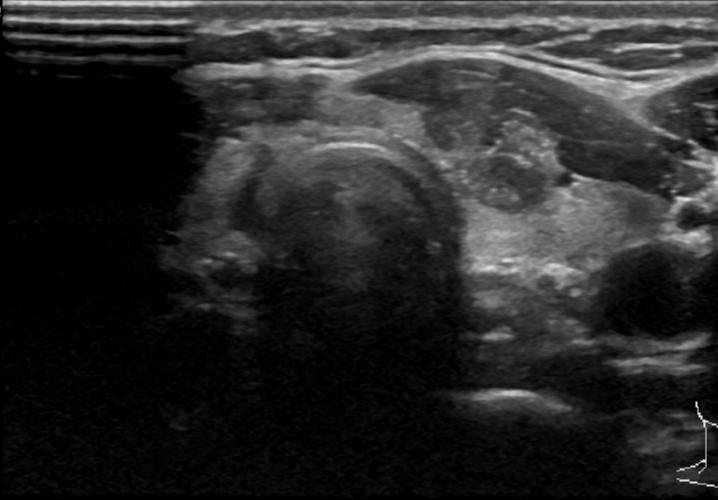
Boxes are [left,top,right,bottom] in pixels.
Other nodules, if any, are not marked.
Neck ultrasound showing the thyroid, grey scale.
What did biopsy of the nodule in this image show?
It was malignant on biopsy.
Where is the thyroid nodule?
The nodule is at [418,78,577,220].